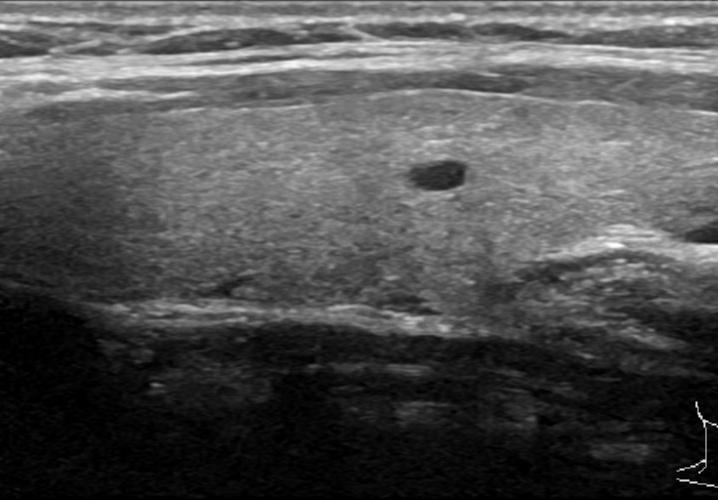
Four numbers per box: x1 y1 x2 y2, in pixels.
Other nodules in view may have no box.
Grey-scale thyroid ultrasound image.
FINDINGS
The nodule is at (405 152 474 197).
BIOPSY
Benign.